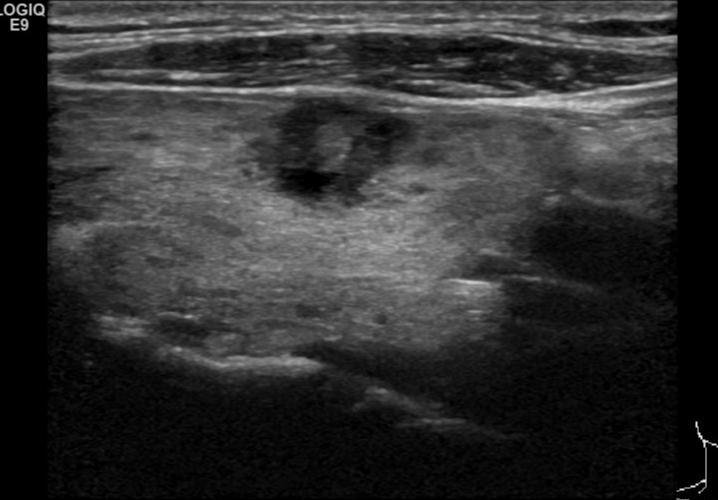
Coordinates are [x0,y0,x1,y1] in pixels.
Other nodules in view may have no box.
B-mode ultrasound of the thyroid.
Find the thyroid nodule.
The nodule is at [256,86,426,216].
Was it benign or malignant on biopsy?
Biopsy showed a malignant nodule.